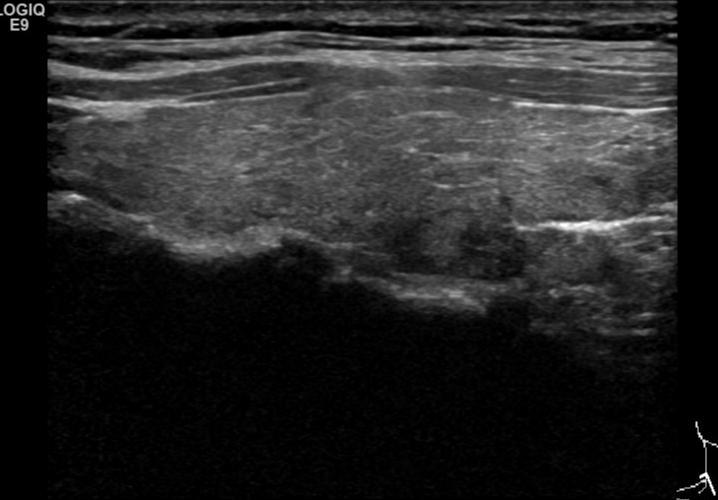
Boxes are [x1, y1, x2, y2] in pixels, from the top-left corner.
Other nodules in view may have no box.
B-mode thyroid ultrasound.
Benign nodule (biopsy-confirmed): [371, 197, 535, 287]. It spans about a quarter of the image width.